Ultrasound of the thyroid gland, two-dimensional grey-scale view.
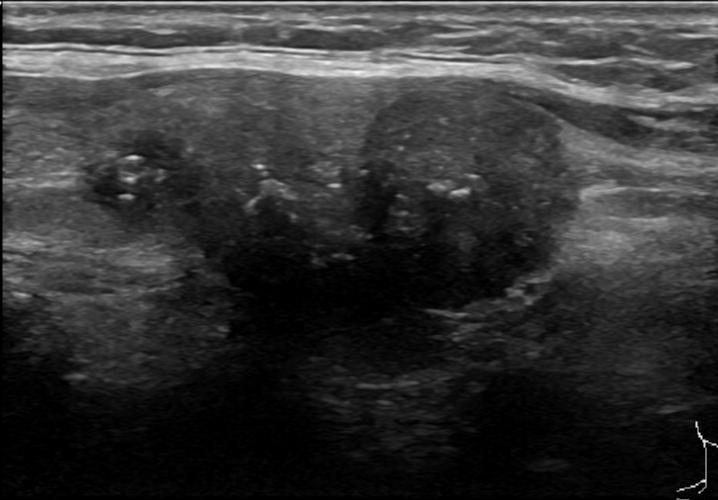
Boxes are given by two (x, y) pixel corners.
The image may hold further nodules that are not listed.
A thyroid nodule occupies (78, 85)-(587, 361). It spans about three quarters of the image width. The biopsy-confirmed diagnosis is malignant.